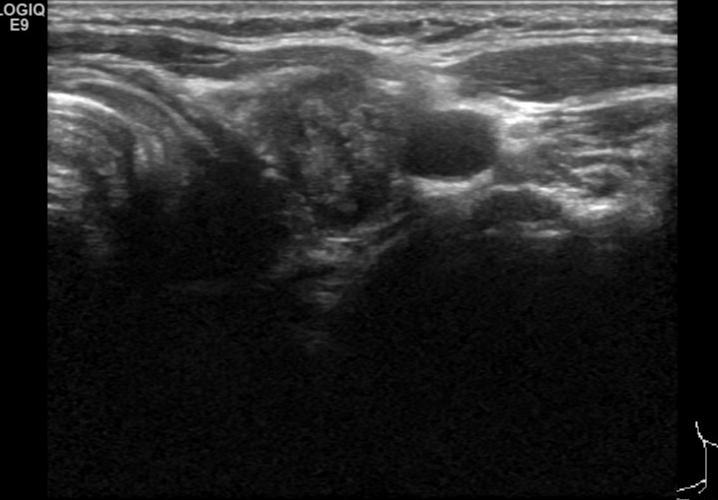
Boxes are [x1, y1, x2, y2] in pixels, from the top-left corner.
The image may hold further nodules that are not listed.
Grey-scale thyroid ultrasound image.
Malignant nodule (biopsy-confirmed): [255, 61, 413, 225].